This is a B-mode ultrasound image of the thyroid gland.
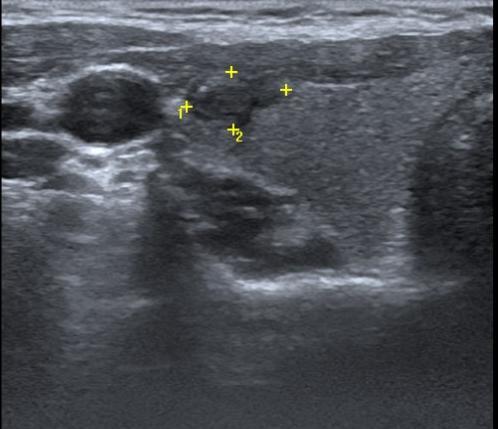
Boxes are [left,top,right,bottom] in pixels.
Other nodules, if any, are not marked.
nodule box: [185,70,275,124]
biopsy: malignant